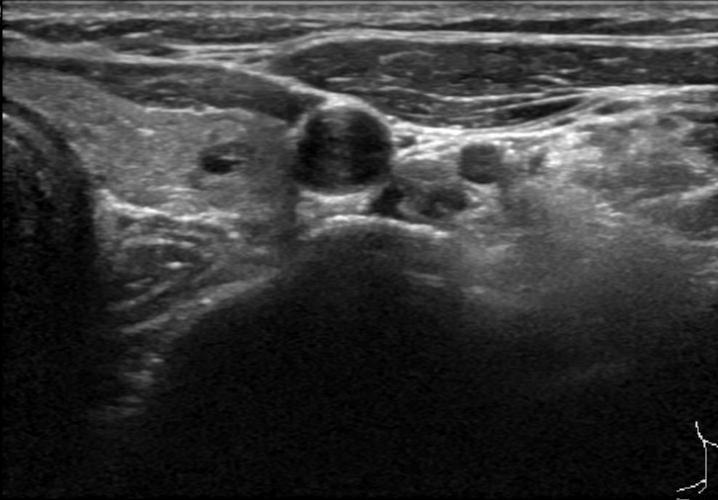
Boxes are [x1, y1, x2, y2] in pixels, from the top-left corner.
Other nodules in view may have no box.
Neck ultrasound showing the thyroid, grey scale.
Pathology: benign
Location: [188, 133, 260, 180]